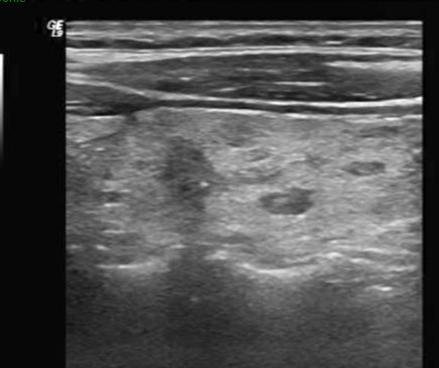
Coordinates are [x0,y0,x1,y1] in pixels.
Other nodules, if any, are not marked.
B-mode thyroid ultrasound.
A malignant thyroid nodule, confirmed by biopsy, at [154,132,222,225]. Its width is about a sixth of the image's.